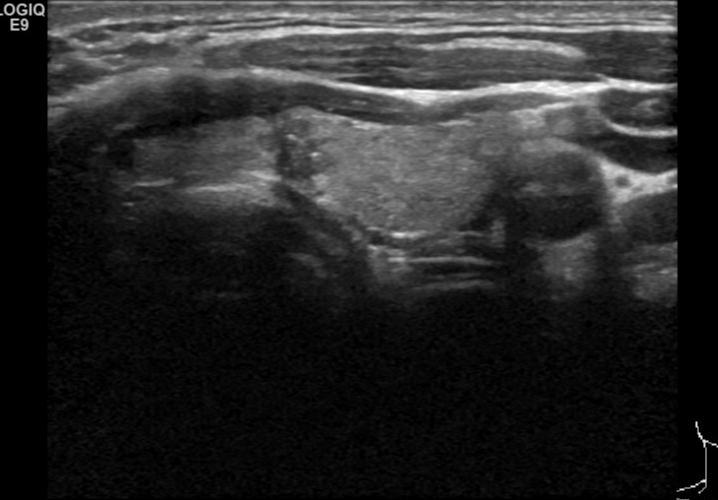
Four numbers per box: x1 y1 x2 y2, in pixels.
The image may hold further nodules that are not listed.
Neck ultrasound showing the thyroid, grey scale.
Location: (255 116 337 188)
Pathology: malignant